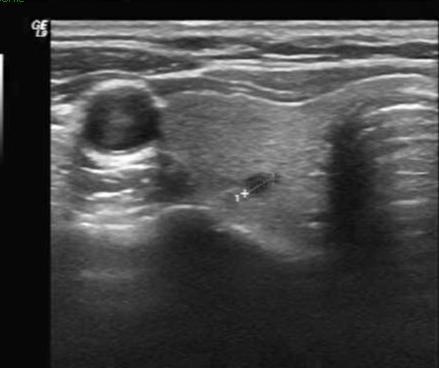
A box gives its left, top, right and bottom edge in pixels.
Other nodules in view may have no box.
Grey-scale thyroid ultrasound image.
Location: [237, 166, 273, 200]
Pathology: benign